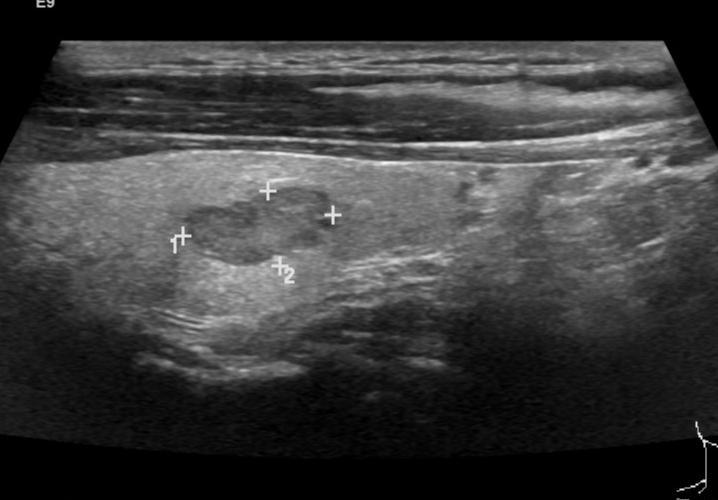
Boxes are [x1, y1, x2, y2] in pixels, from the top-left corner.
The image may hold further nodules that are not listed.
Thyroid sonogram, B-mode.
Nodule: [179, 190, 335, 268]
Biopsy result: benign